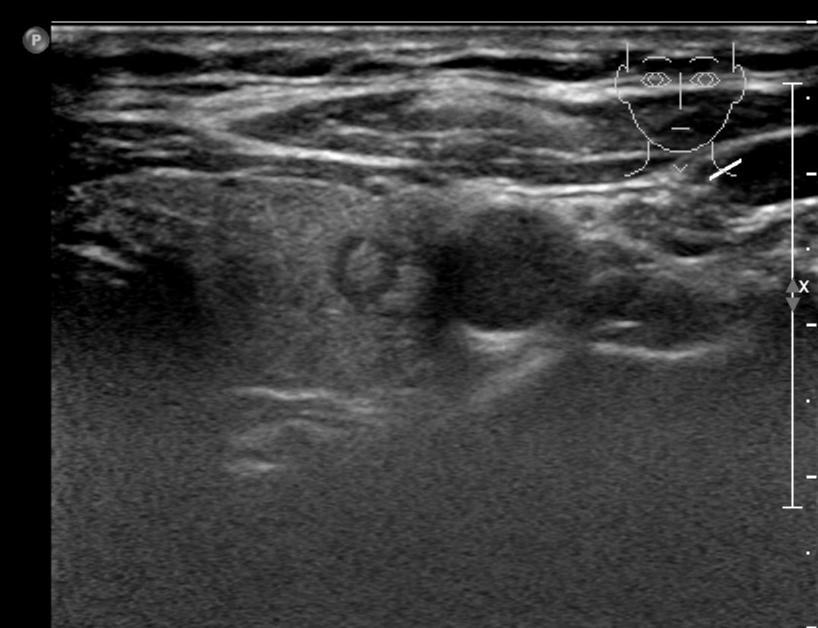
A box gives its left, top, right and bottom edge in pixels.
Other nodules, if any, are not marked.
This is a B-mode ultrasound image of the thyroid gland.
A thyroid nodule is seen at [331, 223, 402, 319]. Its width is under a tenth of the image's. It was malignant on biopsy.